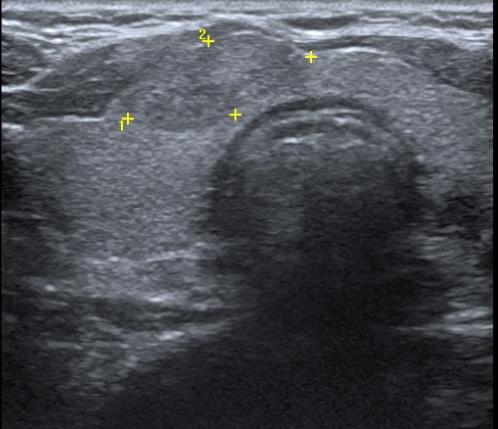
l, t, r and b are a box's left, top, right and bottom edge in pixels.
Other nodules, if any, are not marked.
Neck ultrasound showing the thyroid, grey scale.
Thyroid nodule at (l=132, t=43, r=306, b=125). Biopsy result: benign.